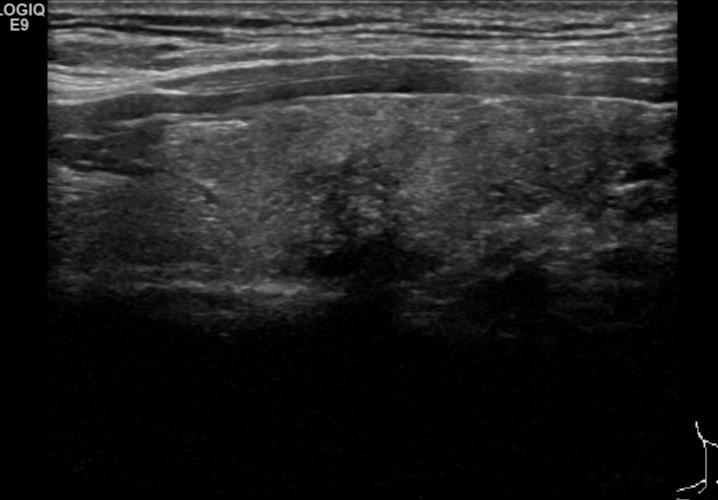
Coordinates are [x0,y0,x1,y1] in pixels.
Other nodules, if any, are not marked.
Grey-scale thyroid ultrasound image.
There is a thyroid nodule at [299,147,408,240]. It was malignant on biopsy.